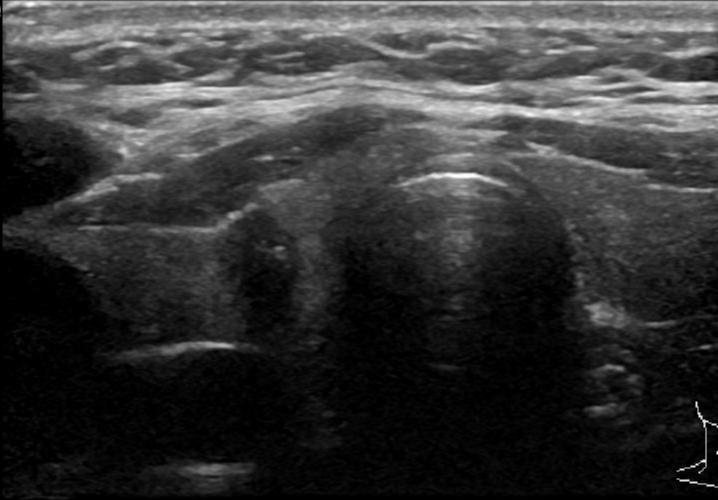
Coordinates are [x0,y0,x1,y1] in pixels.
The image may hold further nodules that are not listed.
B-mode thyroid ultrasound.
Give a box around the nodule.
The nodule is at [211,203,320,329].
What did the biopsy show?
Malignant.